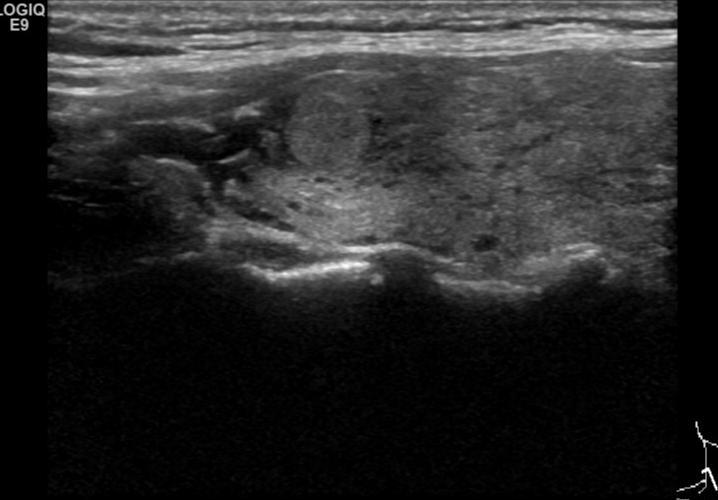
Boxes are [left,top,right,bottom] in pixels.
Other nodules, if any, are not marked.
Grey-scale thyroid ultrasound image.
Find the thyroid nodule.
The nodule is at [276,72,386,183].
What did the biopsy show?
It was benign on biopsy.